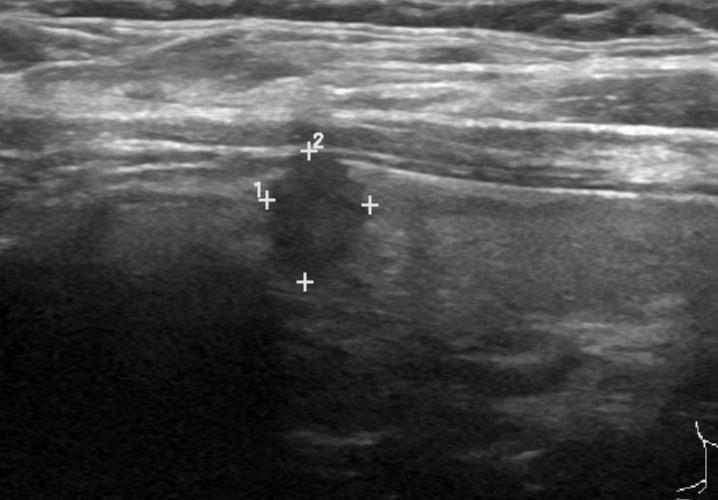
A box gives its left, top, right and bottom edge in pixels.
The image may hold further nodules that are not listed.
B-mode ultrasound of the thyroid.
A thyroid nodule is seen at [264, 151, 362, 280]. Its width is about an eighth of the image's. Malignant on biopsy.